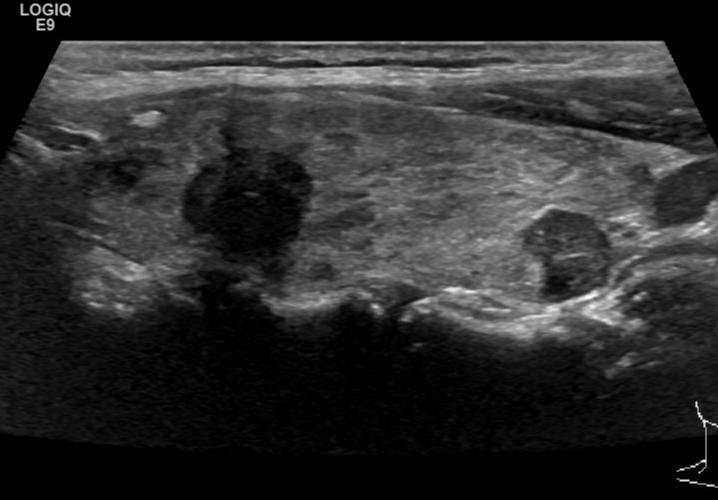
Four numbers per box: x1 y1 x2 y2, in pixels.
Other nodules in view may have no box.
B-mode ultrasound of the thyroid.
Malignant nodule (biopsy-confirmed): (173 139 316 299). Its width is about a fifth of the image's.